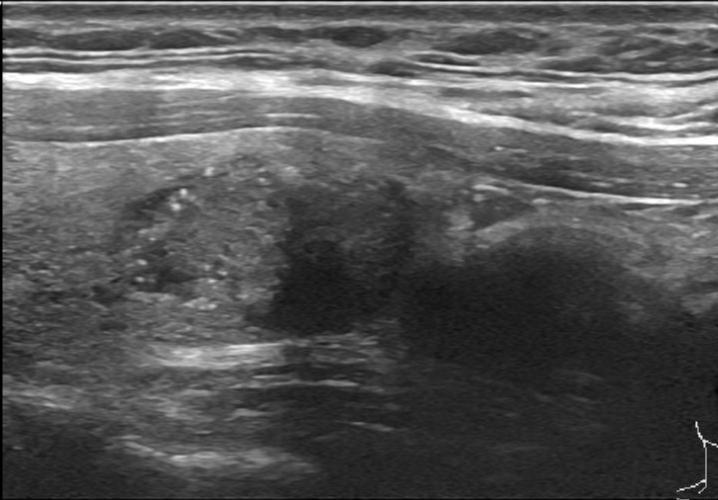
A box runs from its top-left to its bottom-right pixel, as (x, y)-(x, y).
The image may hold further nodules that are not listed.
Grey-scale thyroid ultrasound image.
Nodule: (112, 147)-(443, 349)
Biopsy result: malignant